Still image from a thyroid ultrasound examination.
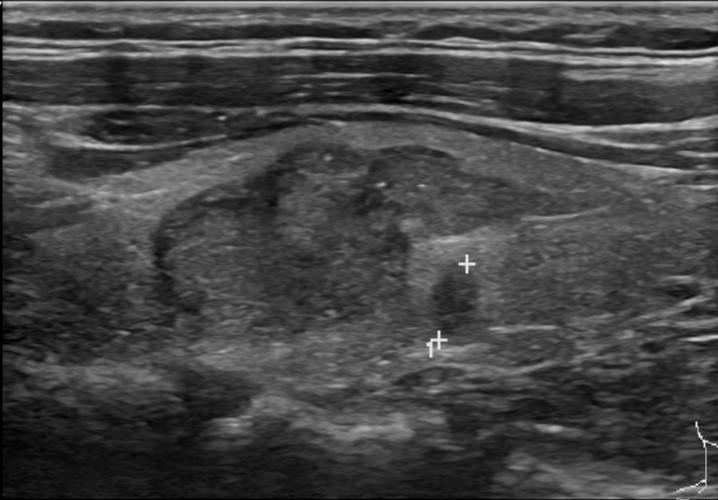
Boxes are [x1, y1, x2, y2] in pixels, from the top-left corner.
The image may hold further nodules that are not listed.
Location: [429, 262, 482, 335]
Pathology: malignant